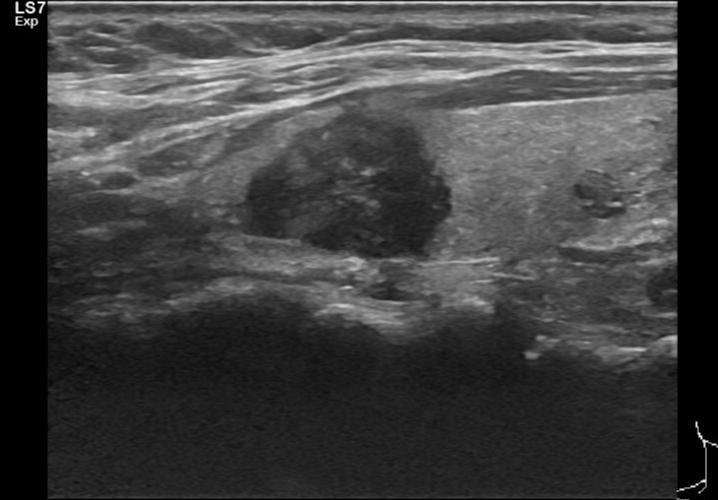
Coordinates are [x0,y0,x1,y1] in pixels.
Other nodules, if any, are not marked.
Thyroid sonogram, B-mode.
Nodule: [231,97,461,270]
Biopsy result: malignant